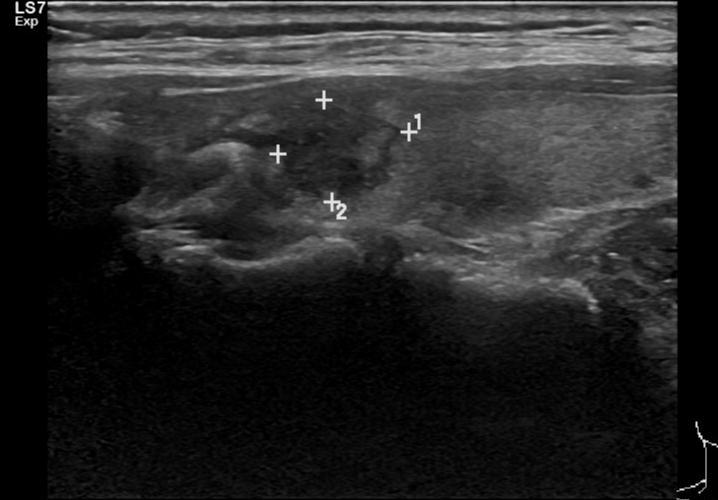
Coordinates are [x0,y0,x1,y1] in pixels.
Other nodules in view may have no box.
Still image from a thyroid ultrasound examination.
{"nodules": [{"box": [280,102,398,198]}], "biopsy": "malignant"}